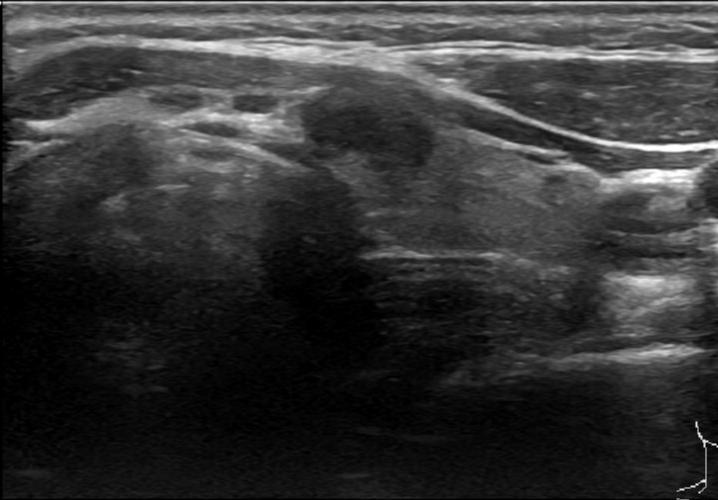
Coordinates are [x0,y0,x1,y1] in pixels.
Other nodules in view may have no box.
Neck ultrasound showing the thyroid, grey scale.
{"nodules": [{"box": [295,74,440,178]}], "biopsy": "malignant"}